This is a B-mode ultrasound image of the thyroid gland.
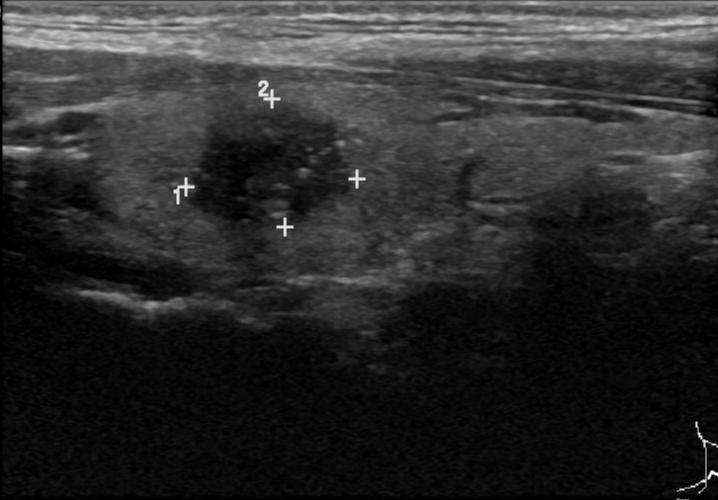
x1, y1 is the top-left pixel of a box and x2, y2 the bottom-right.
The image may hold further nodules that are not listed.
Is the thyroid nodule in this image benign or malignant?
It was malignant on biopsy.
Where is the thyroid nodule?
At (x1=185 y1=100 x2=346 y2=228).